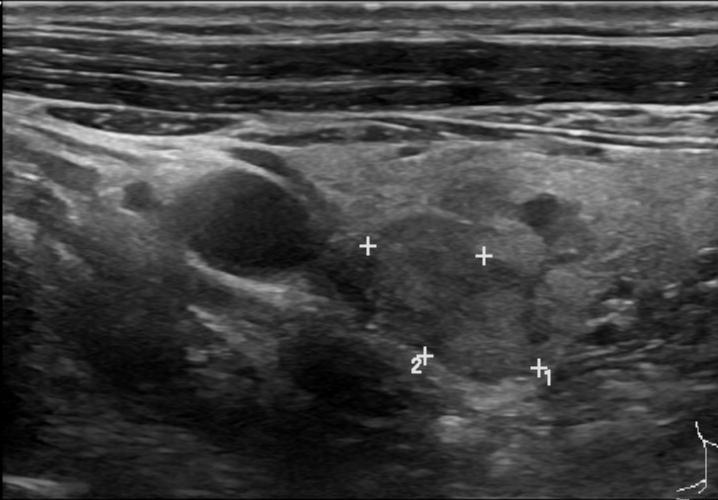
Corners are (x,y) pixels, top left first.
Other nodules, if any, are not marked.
B-mode ultrasound of the thyroid.
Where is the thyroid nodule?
The nodule is at (365,211) to (538,386).
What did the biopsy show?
Benign on biopsy.